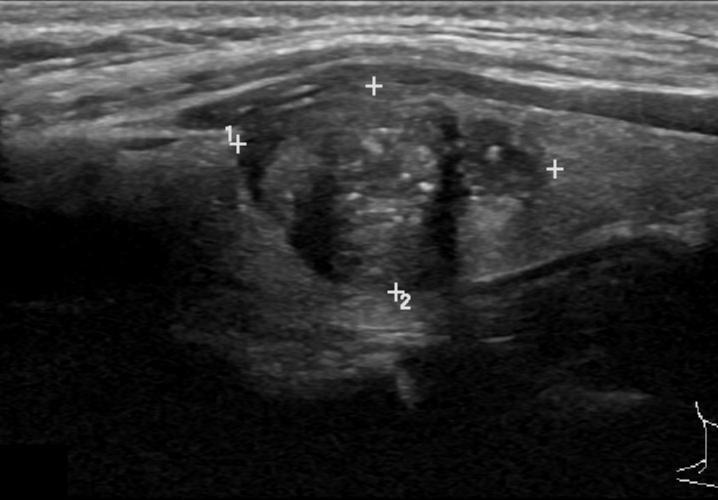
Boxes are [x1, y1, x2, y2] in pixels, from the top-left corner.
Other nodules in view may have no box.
B-mode thyroid ultrasound.
Biopsy-proven malignant nodule at [241, 78, 545, 289].